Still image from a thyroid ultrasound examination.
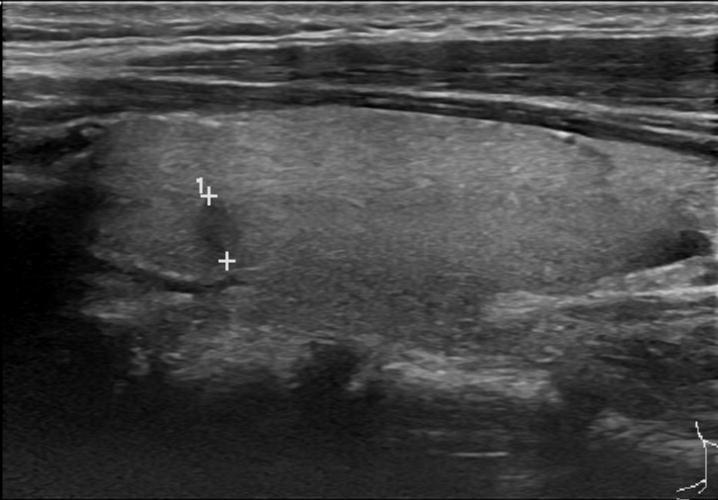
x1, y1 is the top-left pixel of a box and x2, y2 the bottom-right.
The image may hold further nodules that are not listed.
Biopsy-proven malignant nodule at (x1=186 y1=191 x2=241 y2=261).